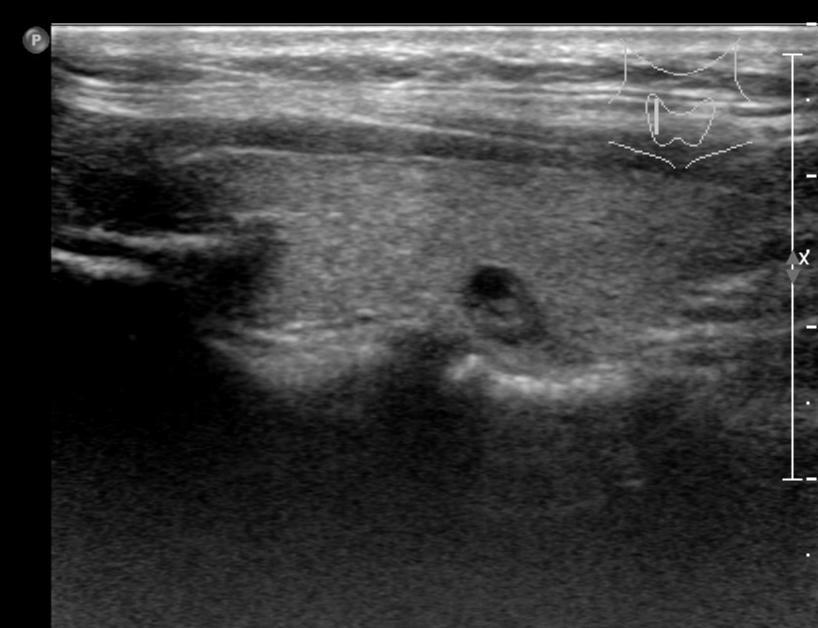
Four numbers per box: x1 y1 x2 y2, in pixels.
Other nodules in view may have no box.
Neck ultrasound showing the thyroid, grey scale.
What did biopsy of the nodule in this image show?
It was malignant on biopsy.
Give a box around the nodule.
At (452 252 554 346).